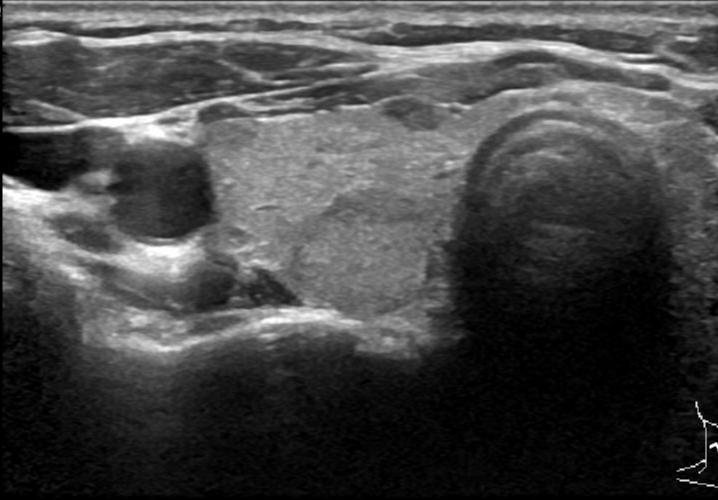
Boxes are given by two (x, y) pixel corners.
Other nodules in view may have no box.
Neck ultrasound showing the thyroid, grey scale.
Nodule: (285, 167)-(442, 320)
Biopsy result: benign